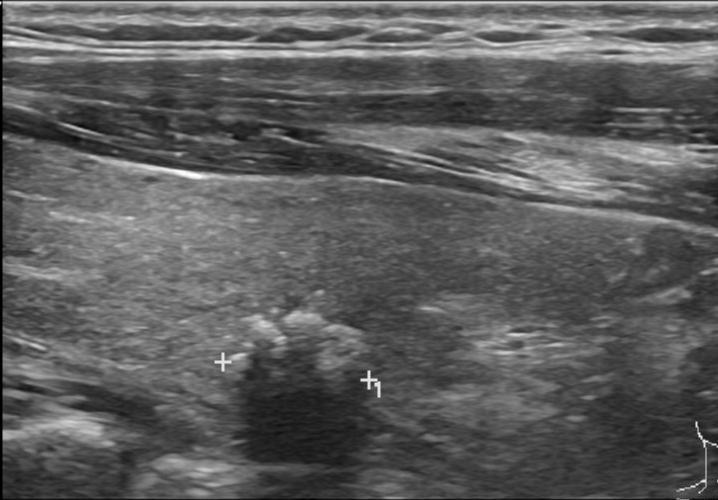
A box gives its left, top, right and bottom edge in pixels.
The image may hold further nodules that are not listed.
Still image from a thyroid ultrasound examination.
{"nodules": [{"box": [232, 294, 364, 417]}], "biopsy": "malignant"}